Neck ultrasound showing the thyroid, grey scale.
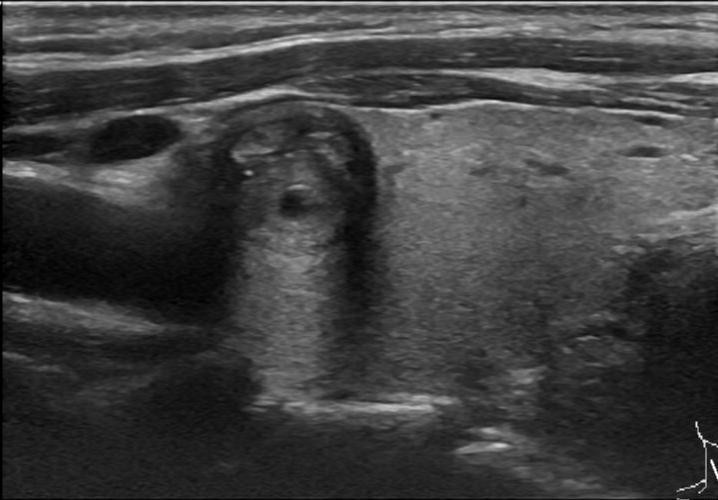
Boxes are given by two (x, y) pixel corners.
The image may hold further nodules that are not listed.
Biopsy result: malignant
Nodule: (202, 94)-(388, 259)